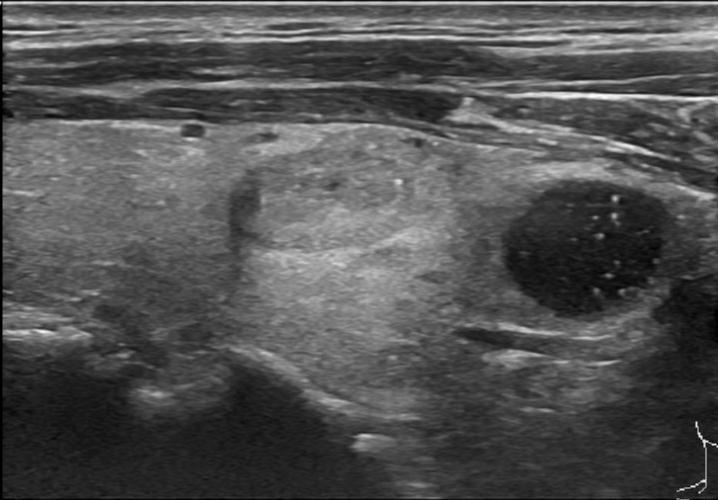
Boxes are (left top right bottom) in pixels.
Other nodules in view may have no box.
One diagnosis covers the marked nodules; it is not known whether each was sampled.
Grey-scale thyroid ultrasound image.
There are two marked nodules: (223 146 425 257); (490 166 685 324) (left to right). One diagnosis is recorded for this image: benign.